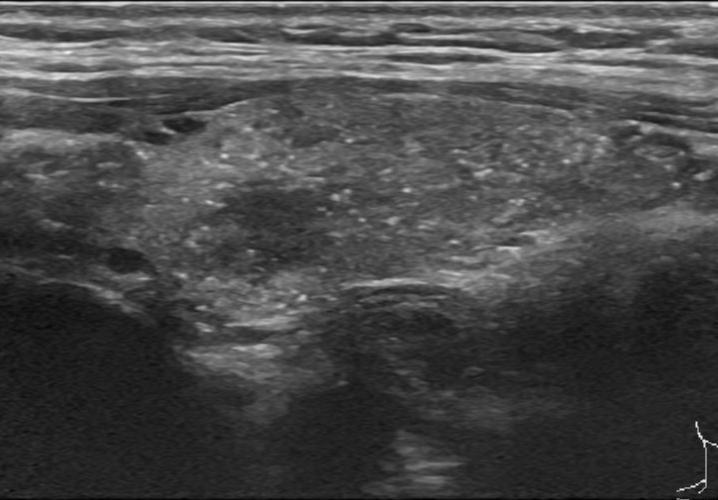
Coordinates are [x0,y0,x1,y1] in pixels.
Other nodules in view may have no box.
Thyroid sonogram, B-mode.
Thyroid nodule at [192,180,336,284]. The biopsy-confirmed diagnosis is malignant.